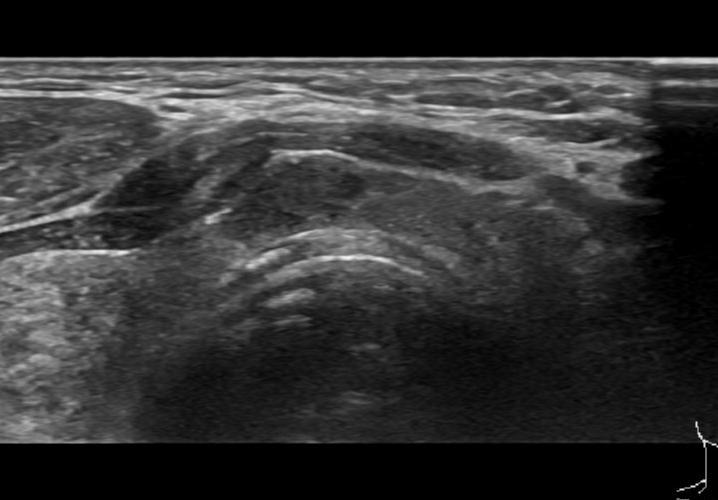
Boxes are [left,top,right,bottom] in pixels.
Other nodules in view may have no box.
Thyroid sonogram, B-mode.
{"nodules": [{"box": [222,151,380,237]}], "biopsy": "malignant"}